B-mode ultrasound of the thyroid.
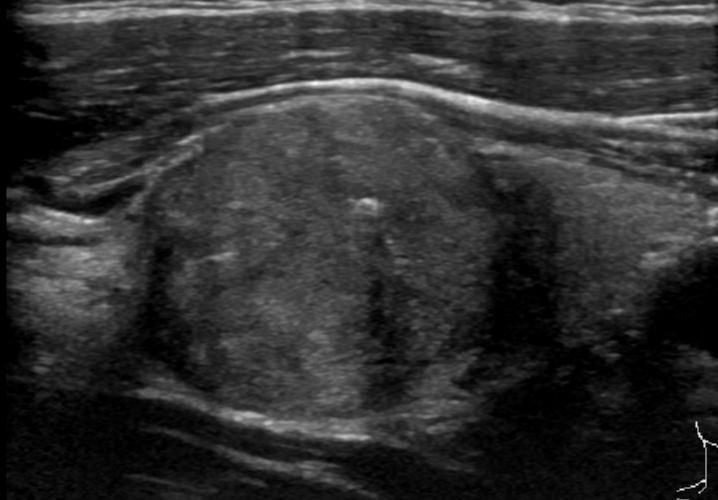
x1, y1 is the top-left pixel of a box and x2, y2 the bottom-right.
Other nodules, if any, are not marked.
At (x1=127 y1=93 x2=530 y2=428) there is a thyroid nodule that proved malignant on biopsy.